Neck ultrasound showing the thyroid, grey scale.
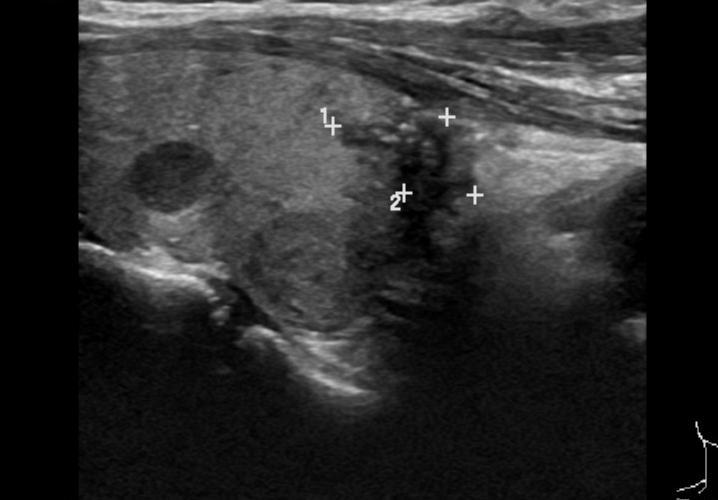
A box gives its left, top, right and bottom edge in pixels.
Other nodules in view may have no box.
Thyroid nodule at [338, 101, 476, 199]. It was malignant on biopsy.